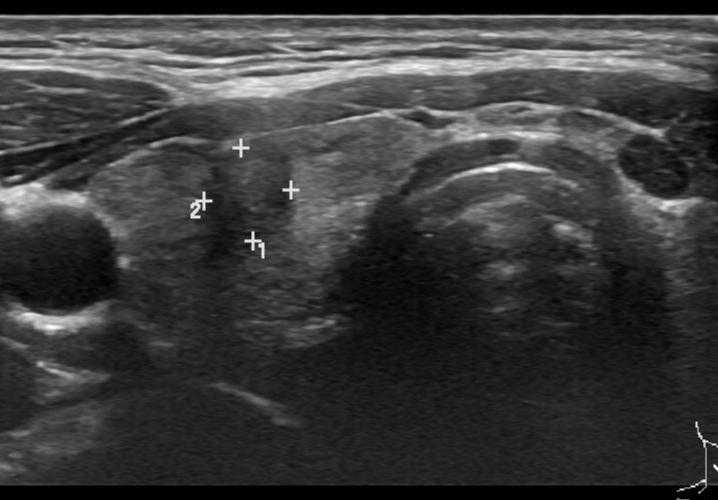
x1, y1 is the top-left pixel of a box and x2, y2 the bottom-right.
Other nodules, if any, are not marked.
Grey-scale thyroid ultrasound image.
Location: (x1=205 y1=146 x2=293 y2=238)
Pathology: malignant